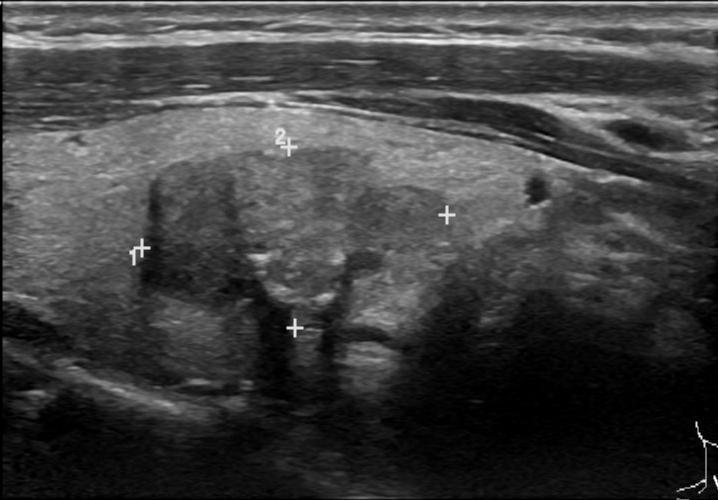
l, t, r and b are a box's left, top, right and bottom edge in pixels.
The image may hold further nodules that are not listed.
B-mode ultrasound of the thyroid.
A nodule lies at (l=136, t=152, r=448, b=320). Biopsy showed it to be malignant.